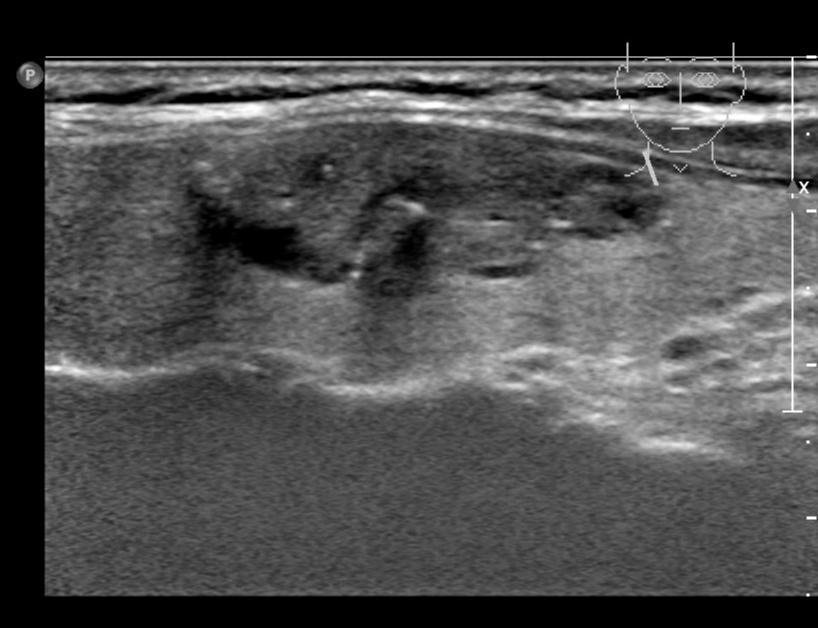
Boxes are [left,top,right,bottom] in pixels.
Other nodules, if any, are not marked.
B-mode ultrasound of the thyroid.
{"nodules": [{"box": [167,116,672,306]}], "biopsy": "malignant"}